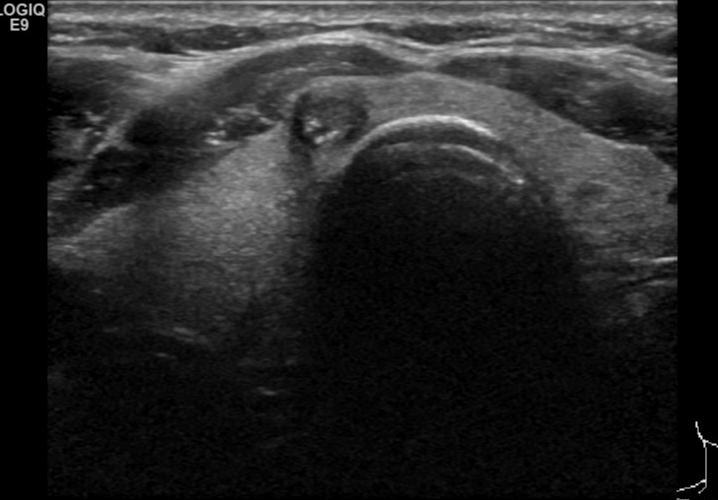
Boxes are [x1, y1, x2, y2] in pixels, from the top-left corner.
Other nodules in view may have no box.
B-mode thyroid ultrasound.
{"nodules": [{"box": [281, 78, 373, 158]}], "biopsy": "malignant"}